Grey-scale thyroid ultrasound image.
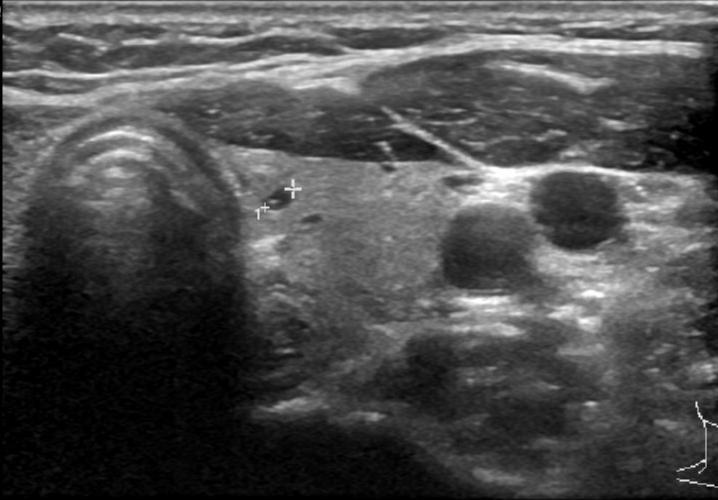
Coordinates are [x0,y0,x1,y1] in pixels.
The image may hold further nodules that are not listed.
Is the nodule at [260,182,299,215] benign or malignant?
Benign on biopsy.